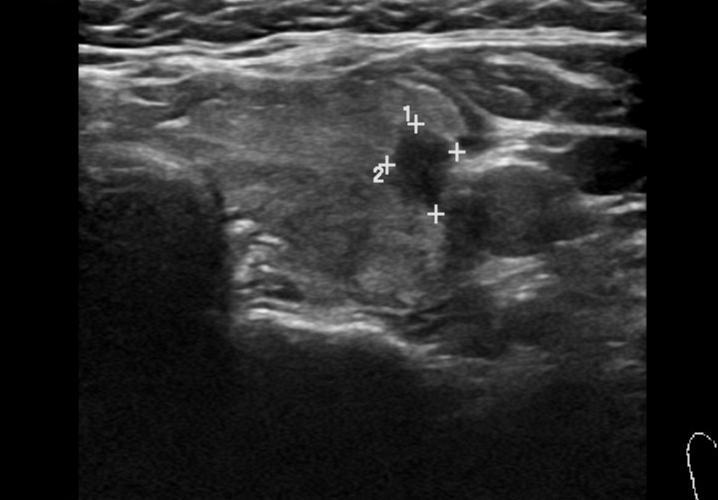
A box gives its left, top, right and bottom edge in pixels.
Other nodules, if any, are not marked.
Ultrasound of the thyroid gland, two-dimensional grey-scale view.
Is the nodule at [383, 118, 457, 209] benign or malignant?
Biopsy showed a malignant nodule.